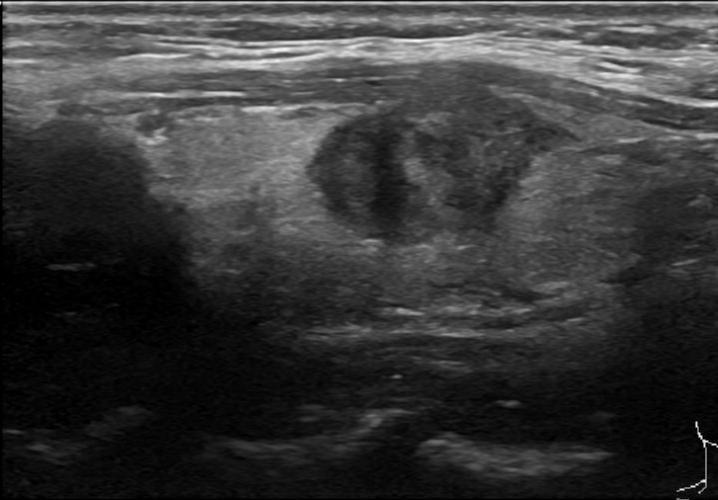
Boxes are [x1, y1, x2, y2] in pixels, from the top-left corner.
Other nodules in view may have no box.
Grey-scale thyroid ultrasound image.
{"nodules": [{"box": [299, 77, 552, 251]}], "biopsy": "malignant"}